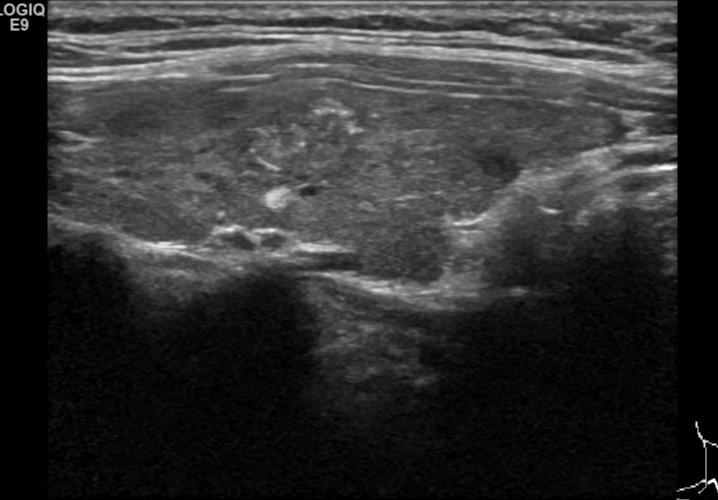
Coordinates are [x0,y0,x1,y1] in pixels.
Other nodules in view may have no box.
B-mode thyroid ultrasound.
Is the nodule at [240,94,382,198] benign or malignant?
It was malignant on biopsy.